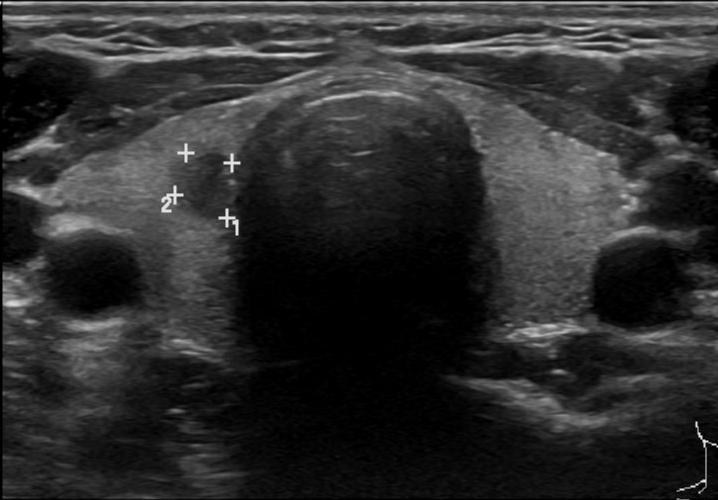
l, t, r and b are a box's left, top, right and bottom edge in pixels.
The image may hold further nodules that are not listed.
Thyroid sonogram, B-mode.
At (l=168, t=152, r=225, b=223) there is a thyroid nodule that proved malignant on biopsy. Its width is under a tenth of the image's.